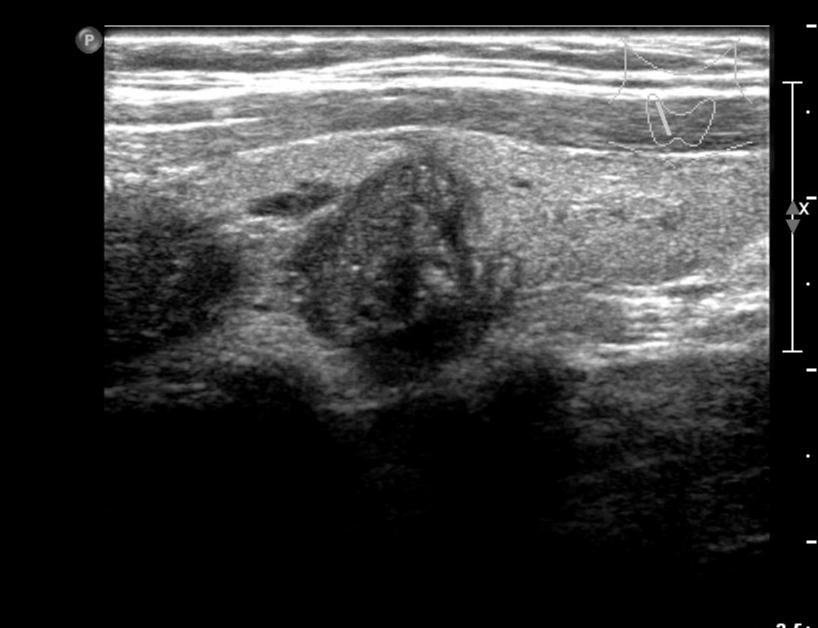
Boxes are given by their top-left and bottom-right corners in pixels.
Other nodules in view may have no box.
Ultrasound of the thyroid gland, two-dimensional grey-scale view.
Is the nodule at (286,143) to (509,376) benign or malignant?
It was malignant on biopsy.